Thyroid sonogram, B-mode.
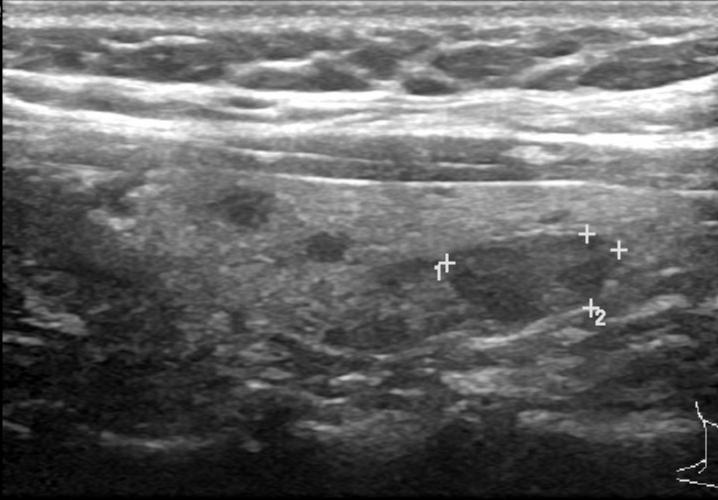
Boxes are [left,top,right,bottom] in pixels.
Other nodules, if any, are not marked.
{"nodules": [{"box": [451,231,615,325]}], "biopsy": "benign"}